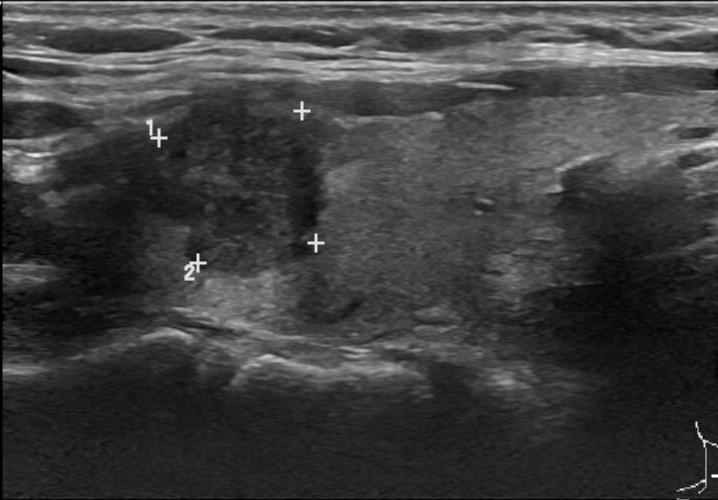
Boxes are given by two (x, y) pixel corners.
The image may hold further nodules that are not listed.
Thyroid sonogram, B-mode.
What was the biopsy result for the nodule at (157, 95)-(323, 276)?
Malignant on biopsy.